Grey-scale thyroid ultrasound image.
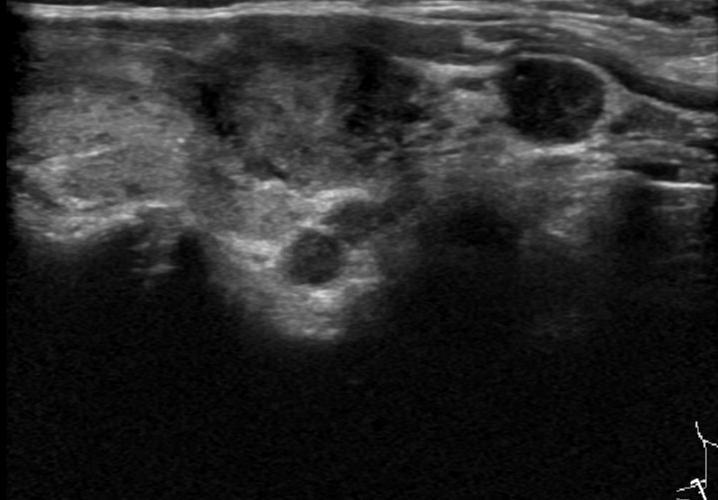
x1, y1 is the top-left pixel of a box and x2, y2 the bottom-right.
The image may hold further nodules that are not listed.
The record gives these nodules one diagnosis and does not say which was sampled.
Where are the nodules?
(x1=185 y1=24 x2=433 y2=187); (x1=484 y1=51 x2=617 y2=159) (left to right).
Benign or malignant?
The diagnosis recorded for this image is malignant.